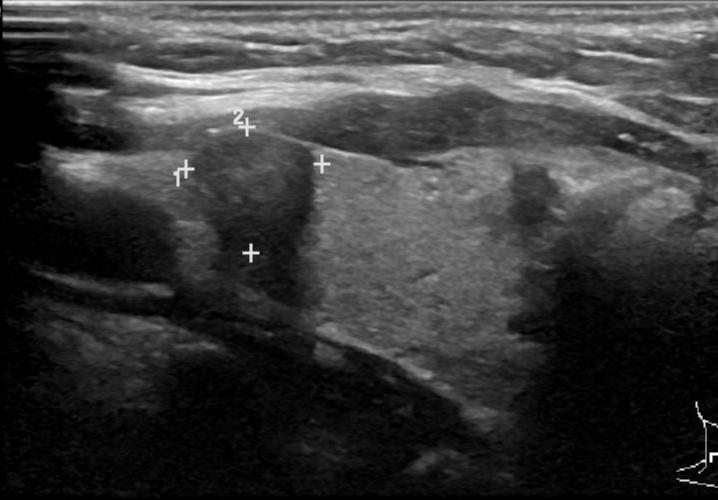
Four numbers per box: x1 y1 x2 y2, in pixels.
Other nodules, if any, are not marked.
Still image from a thyroid ultrasound examination.
At (188 131 320 254) there is a thyroid nodule that proved malignant on biopsy.